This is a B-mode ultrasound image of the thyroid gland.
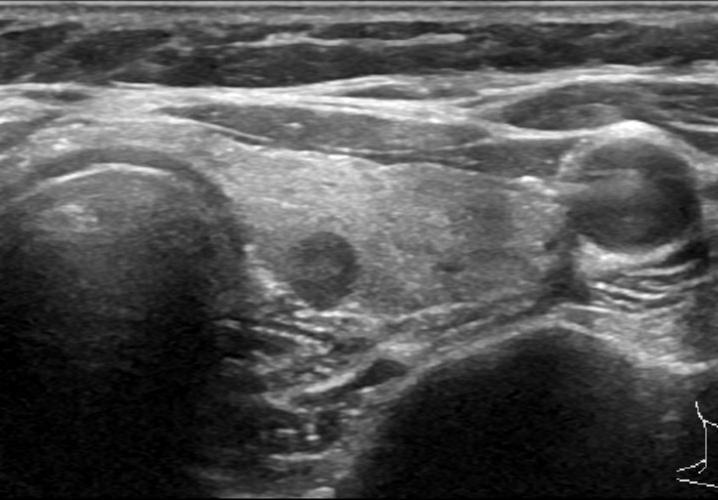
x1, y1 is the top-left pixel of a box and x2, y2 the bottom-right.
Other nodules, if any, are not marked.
A malignant thyroid nodule, confirmed by biopsy, at (x1=278 y1=224 x2=366 y2=320).